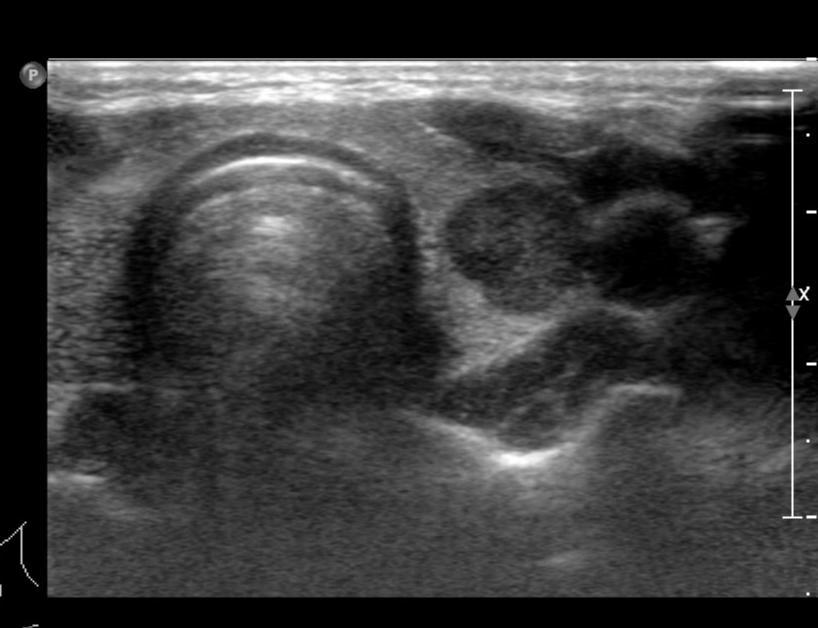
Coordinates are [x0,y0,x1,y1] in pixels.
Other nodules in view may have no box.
B-mode ultrasound of the thyroid.
The nodule is at [429,163,591,322]. Malignant on biopsy.